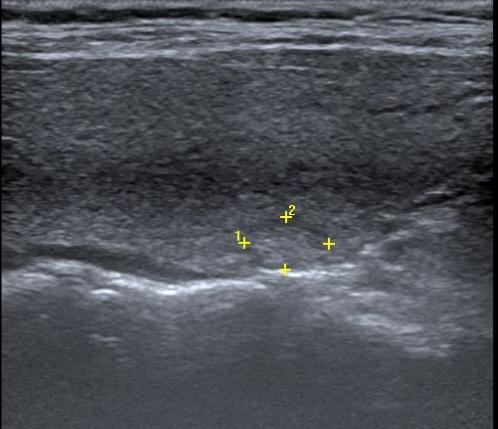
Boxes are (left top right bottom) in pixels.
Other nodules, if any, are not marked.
Grey-scale thyroid ultrasound image.
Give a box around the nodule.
At (249 217 330 272).
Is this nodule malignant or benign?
Biopsy showed a benign nodule.